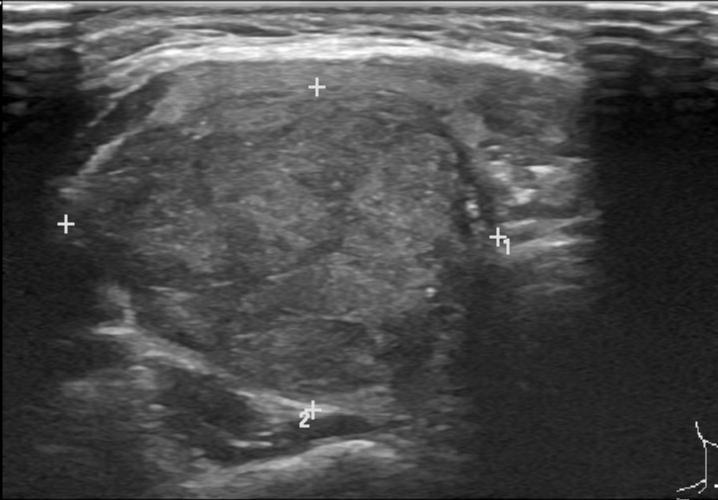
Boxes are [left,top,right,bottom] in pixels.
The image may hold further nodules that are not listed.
Still image from a thyroid ultrasound examination.
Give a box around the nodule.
At [56,82,496,412].
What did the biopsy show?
It was malignant on biopsy.